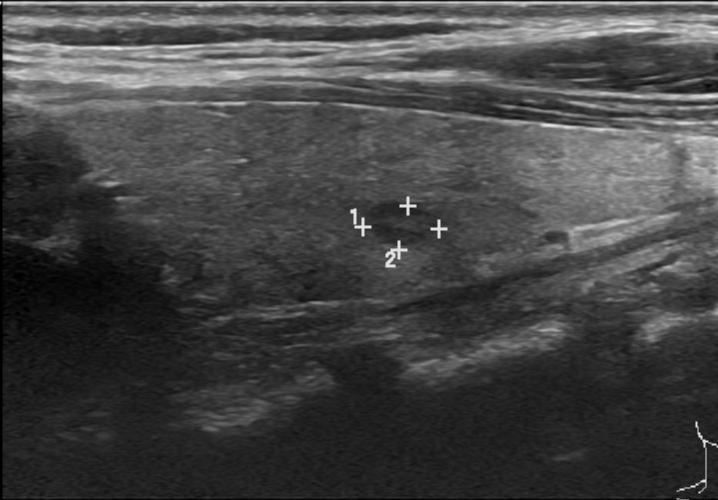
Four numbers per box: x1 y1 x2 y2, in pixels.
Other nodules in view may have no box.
B-mode thyroid ultrasound.
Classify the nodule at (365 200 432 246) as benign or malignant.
It was benign on biopsy.